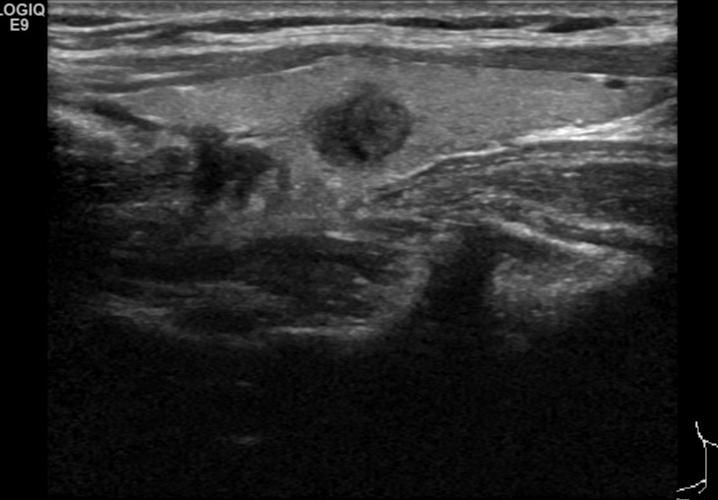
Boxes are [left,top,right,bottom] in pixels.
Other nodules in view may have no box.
This is a B-mode ultrasound image of the thyroid gland.
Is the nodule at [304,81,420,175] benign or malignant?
Malignant.